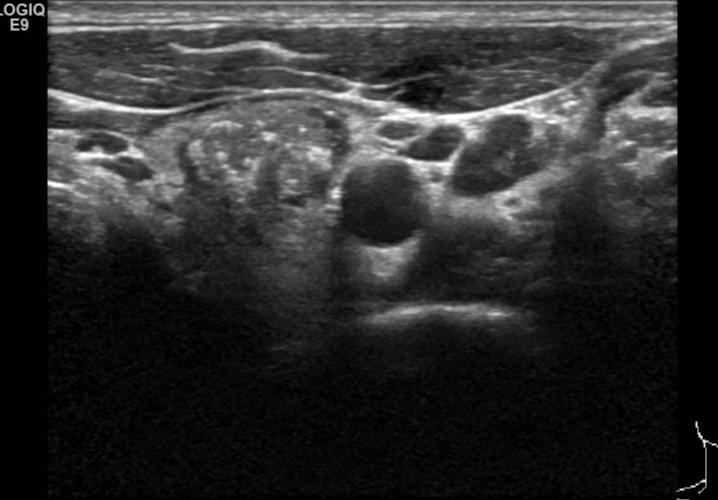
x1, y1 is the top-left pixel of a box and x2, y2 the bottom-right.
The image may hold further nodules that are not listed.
Ultrasound of the thyroid gland, two-dimensional grey-scale view.
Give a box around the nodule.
(x1=167 y1=98 x2=362 y2=214)
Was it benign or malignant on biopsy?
Malignant.